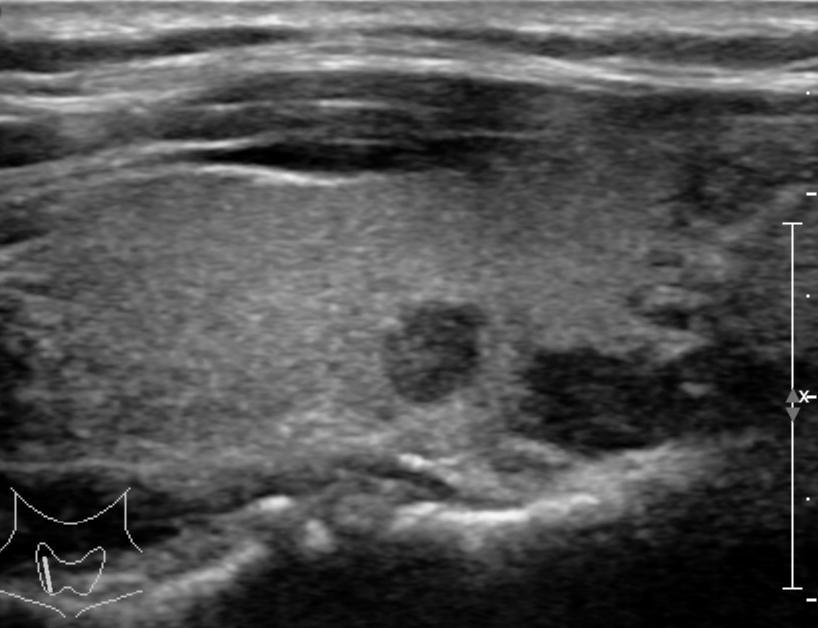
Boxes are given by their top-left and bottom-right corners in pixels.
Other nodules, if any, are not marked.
B-mode thyroid ultrasound.
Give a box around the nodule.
(371,289) to (497,417)
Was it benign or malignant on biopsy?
Malignant.